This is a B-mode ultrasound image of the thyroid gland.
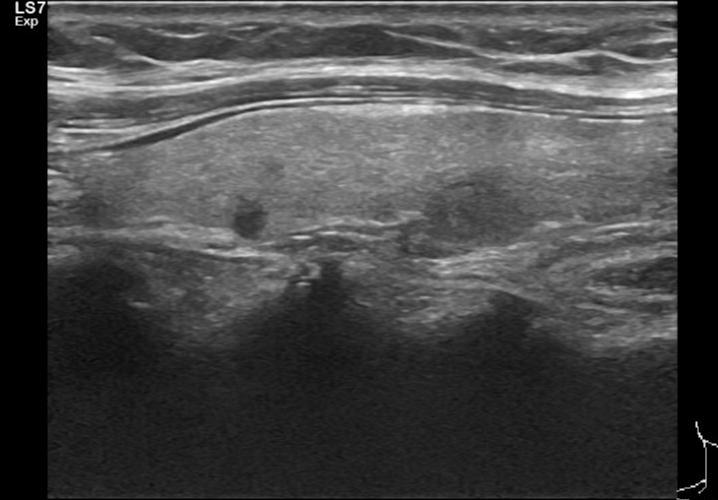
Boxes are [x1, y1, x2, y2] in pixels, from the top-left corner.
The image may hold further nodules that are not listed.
A thyroid nodule occupies [223, 182, 269, 245]. It was malignant on biopsy.